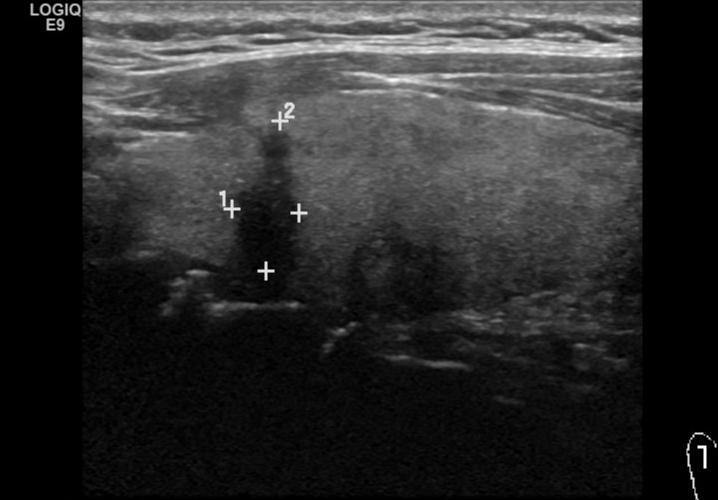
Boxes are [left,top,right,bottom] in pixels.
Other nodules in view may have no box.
Grey-scale thyroid ultrasound image.
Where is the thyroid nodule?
[236,125,297,259]
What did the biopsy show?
It was malignant on biopsy.